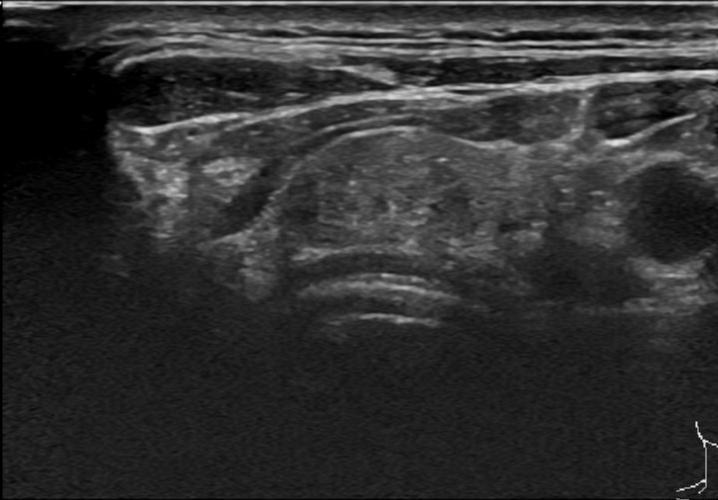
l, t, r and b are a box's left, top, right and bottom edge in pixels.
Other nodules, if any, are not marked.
Ultrasound of the thyroid gland, two-dimensional grey-scale view.
A thyroid nodule is seen at (l=268, t=127, r=484, b=263). Its width is about a third of the image's. Biopsy result: benign.